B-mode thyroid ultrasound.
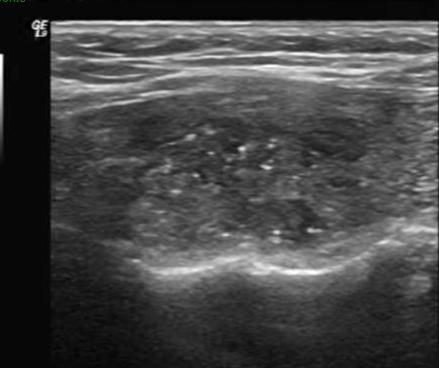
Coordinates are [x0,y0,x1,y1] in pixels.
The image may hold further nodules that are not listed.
{"nodules": [{"box": [132,115,340,258]}], "biopsy": "malignant"}